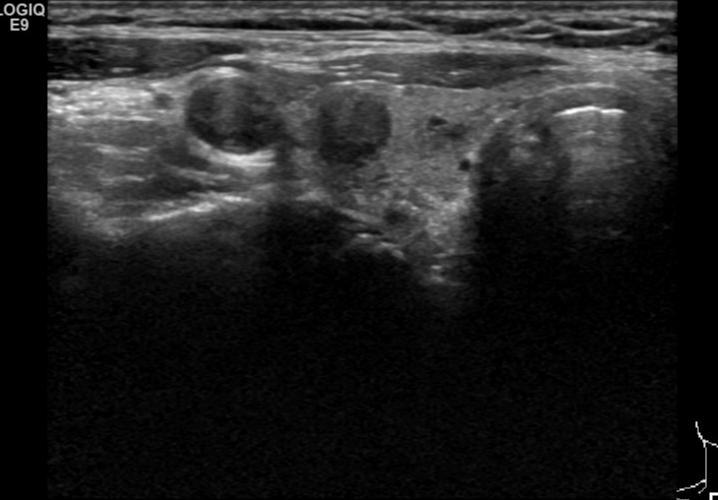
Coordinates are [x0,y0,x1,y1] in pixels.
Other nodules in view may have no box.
B-mode ultrasound of the thyroid.
Location: [302,77,404,175]
Pathology: benign